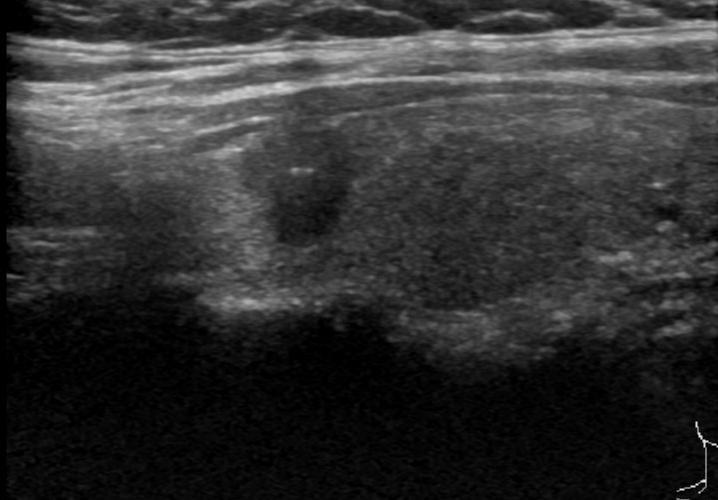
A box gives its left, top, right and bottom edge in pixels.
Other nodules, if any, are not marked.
B-mode ultrasound of the thyroid.
Ultrasound: A thyroid nodule is seen at [243, 111, 363, 251]. Its width is about a sixth of the image's.
Biopsy: Malignant nodule.